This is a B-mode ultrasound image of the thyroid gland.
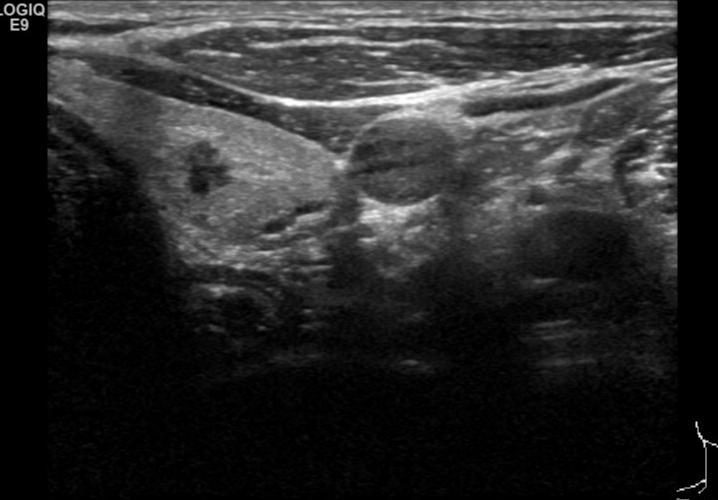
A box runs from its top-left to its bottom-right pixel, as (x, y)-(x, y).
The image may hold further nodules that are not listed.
Finding: The nodule is at (176, 131)-(238, 206). It spans less than a tenth of the image width.
Outcome: Malignant nodule.